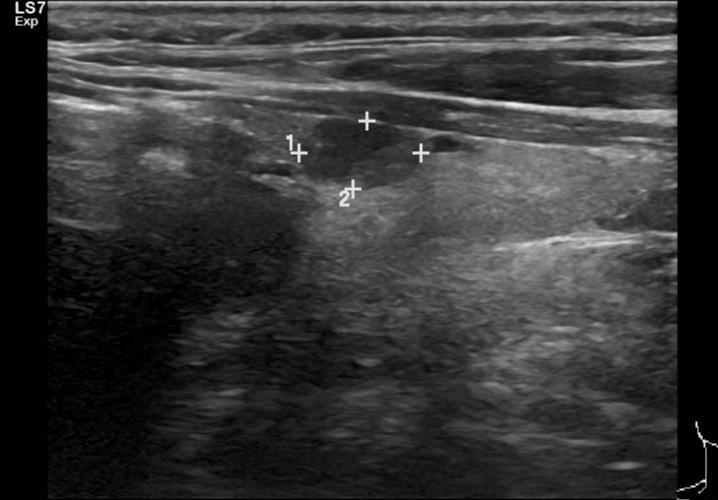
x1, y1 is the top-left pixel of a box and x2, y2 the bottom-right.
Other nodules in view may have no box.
Neck ultrasound showing the thyroid, grey scale.
Location: (x1=297 y1=117 x2=422 y2=192)
Pathology: benign